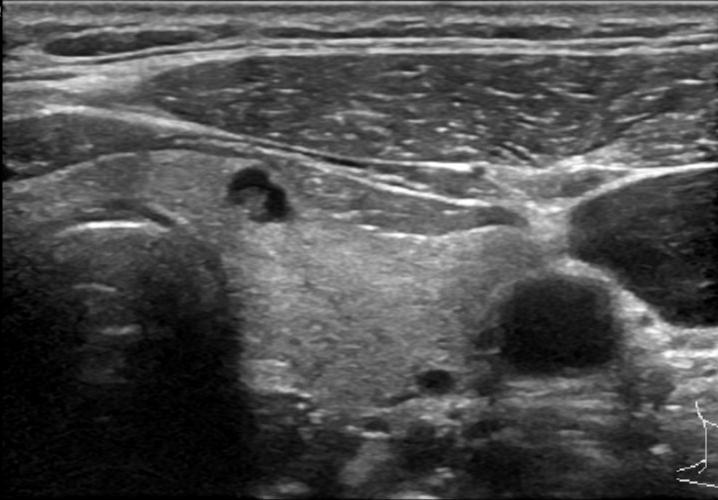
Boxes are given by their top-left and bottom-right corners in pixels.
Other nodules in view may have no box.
This is a B-mode ultrasound image of the thyroid gland.
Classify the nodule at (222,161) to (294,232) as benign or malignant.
Benign on biopsy.